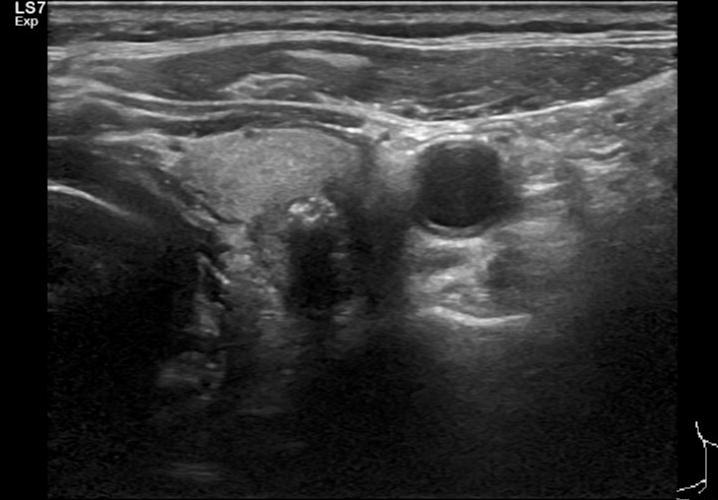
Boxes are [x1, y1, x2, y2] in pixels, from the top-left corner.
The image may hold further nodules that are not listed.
B-mode ultrasound of the thyroid.
Findings: There is a thyroid nodule at [280, 181, 351, 239]. It spans about a tenth of the image width.
Pathology: Malignant nodule.